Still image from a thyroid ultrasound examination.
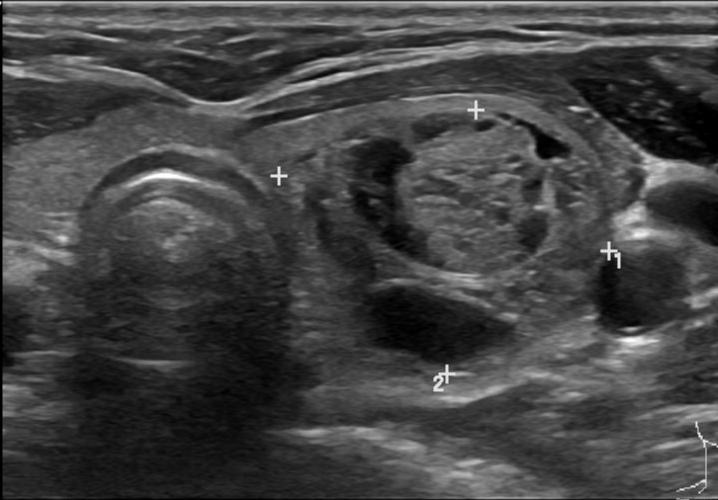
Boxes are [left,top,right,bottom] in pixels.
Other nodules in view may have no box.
A nodule lies at [292,116,608,371]. Biopsy confirmed a benign nodule.